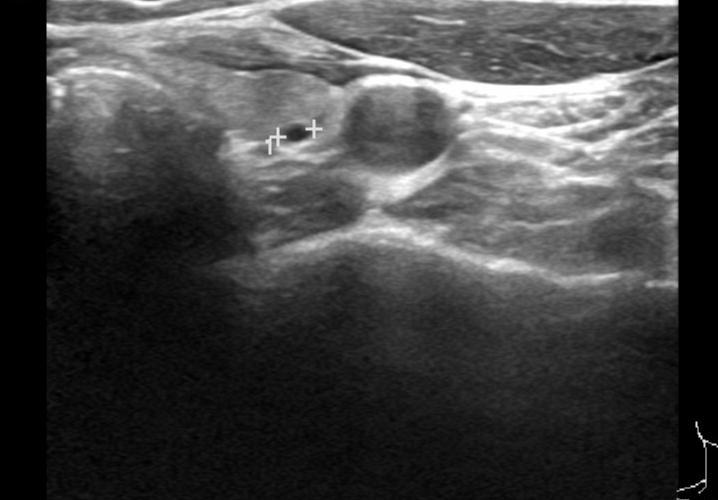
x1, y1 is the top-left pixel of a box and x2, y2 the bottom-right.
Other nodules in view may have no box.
B-mode thyroid ultrasound.
There is a thyroid nodule at (x1=284 y1=114 x2=314 y2=152). Biopsy result: benign.